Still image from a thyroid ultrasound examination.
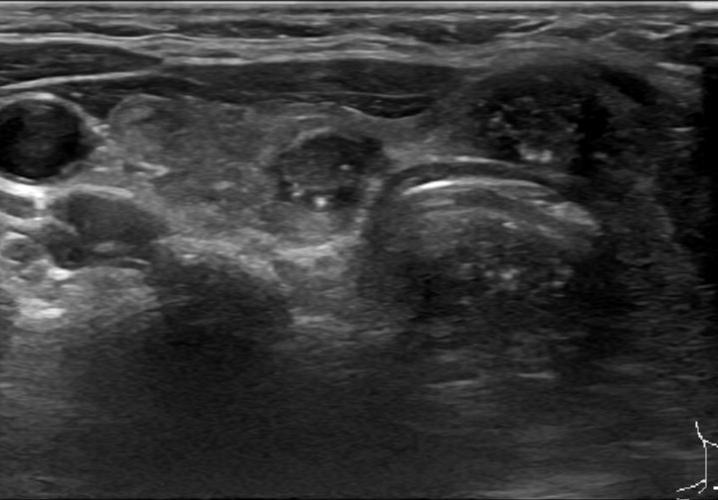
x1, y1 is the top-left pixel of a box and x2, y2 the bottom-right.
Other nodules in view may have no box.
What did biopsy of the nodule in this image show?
It was malignant on biopsy.
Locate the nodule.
At (x1=263 y1=126 x2=393 y2=215).